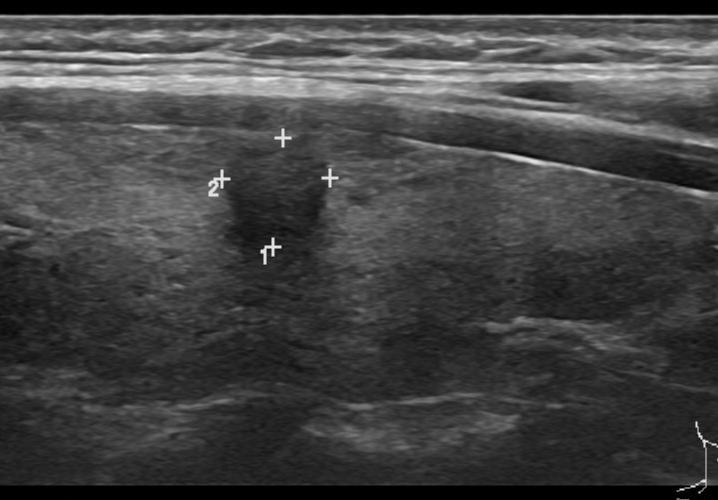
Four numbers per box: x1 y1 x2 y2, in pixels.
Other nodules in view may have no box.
Ultrasound of the thyroid gland, two-dimensional grey-scale view.
The nodule is at (228 143 328 242). The biopsy-confirmed diagnosis is malignant.